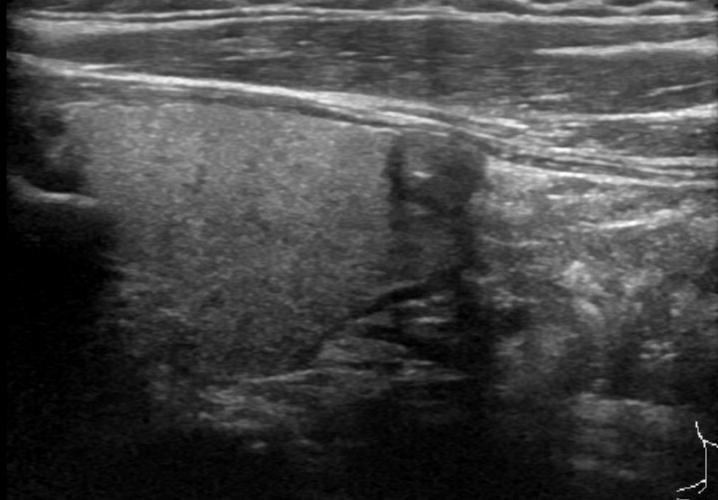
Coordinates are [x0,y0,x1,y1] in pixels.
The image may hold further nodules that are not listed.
Ultrasound of the thyroid gland, two-dimensional grey-scale view.
{"nodules": [{"box": [380,123,492,218]}], "biopsy": "malignant"}